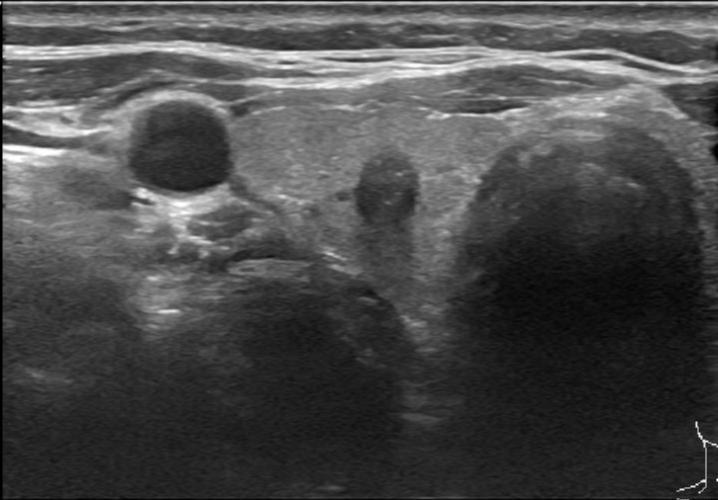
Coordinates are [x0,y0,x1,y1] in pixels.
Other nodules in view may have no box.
B-mode ultrasound of the thyroid.
Biopsy-proven malignant nodule at [346,135,429,238]. It spans about an eighth of the image width.